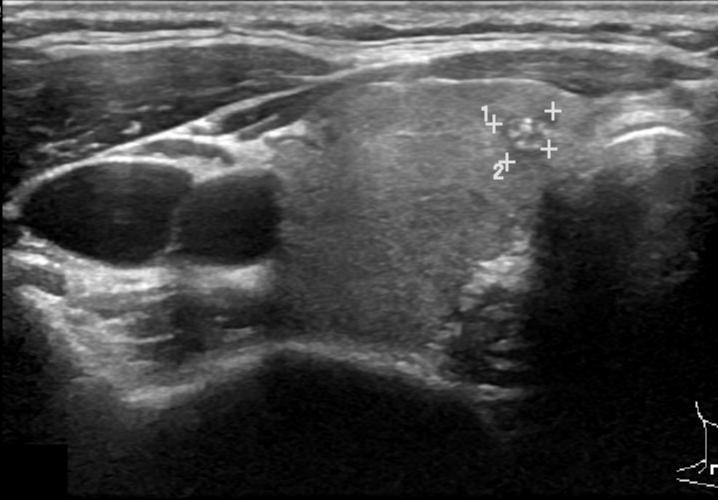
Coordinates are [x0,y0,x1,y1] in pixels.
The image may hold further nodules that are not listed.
Neck ultrasound showing the thyroid, grey scale.
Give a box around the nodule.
[497,102,546,163]
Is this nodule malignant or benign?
Biopsy showed a malignant nodule.